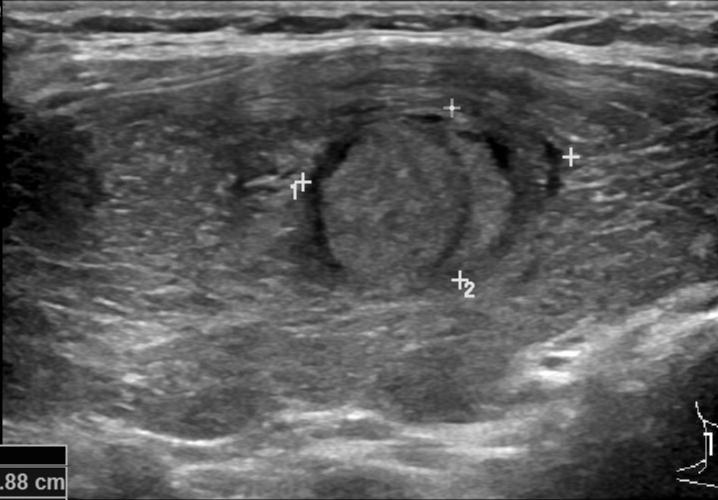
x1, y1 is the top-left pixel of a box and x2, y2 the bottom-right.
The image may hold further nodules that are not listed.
Still image from a thyroid ultrasound examination.
Finding: There is a thyroid nodule at (x1=303 y1=101 x2=566 y2=281).
Outcome: Benign.